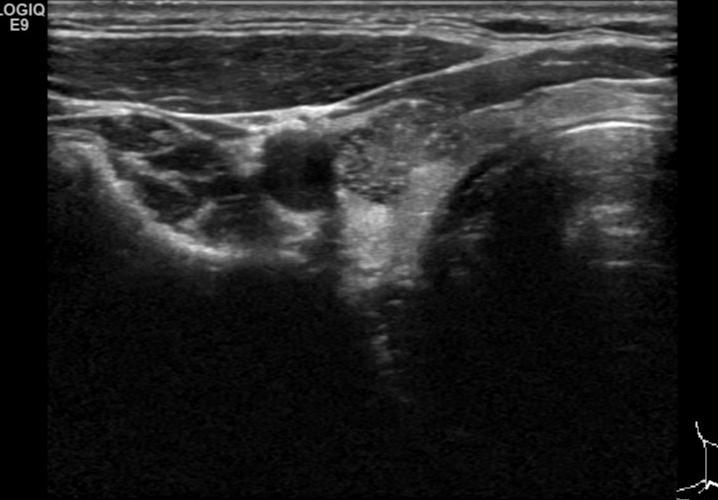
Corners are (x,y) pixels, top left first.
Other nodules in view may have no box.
B-mode ultrasound of the thyroid.
Thyroid nodule at (330,97) to (468,210). Biopsy result: malignant.